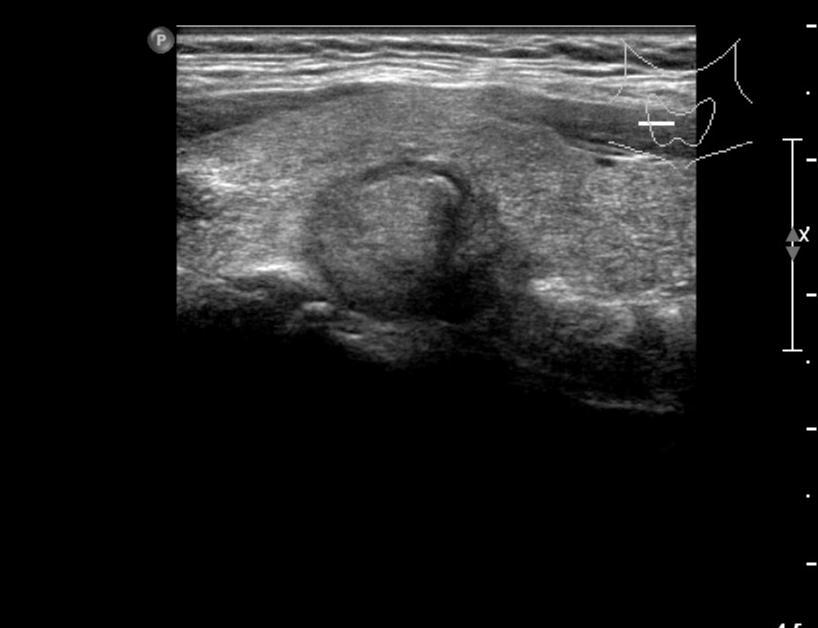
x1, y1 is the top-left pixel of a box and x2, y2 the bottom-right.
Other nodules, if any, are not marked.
B-mode ultrasound of the thyroid.
FINDINGS
A nodule lies at (x1=301 y1=150 x2=496 y2=318).
BIOPSY
Malignant.